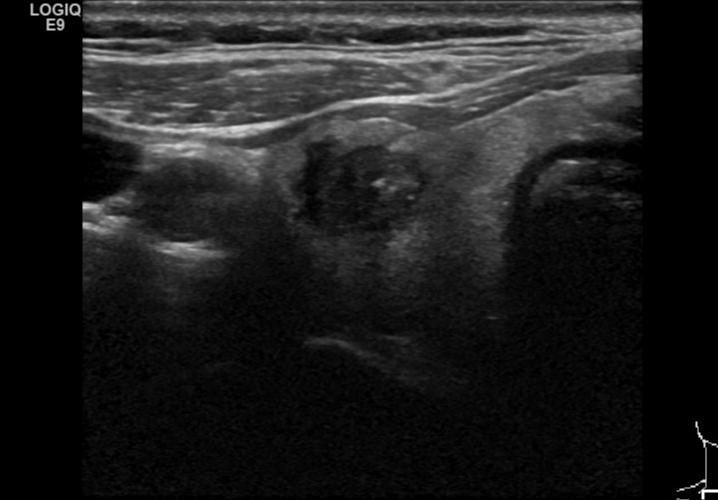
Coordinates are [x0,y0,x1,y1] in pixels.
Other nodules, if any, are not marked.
Grey-scale thyroid ultrasound image.
{"nodules": [{"box": [282,130,442,246]}], "biopsy": "malignant"}